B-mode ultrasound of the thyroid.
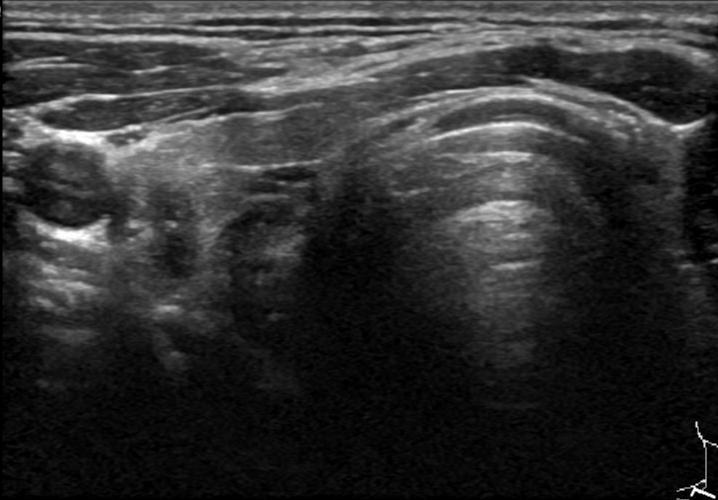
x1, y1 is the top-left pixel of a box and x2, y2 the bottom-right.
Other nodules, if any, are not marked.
FINDINGS
A thyroid nodule is seen at (x1=136 y1=175 x2=201 y2=284). It spans about a tenth of the image width.
BIOPSY
Malignant.